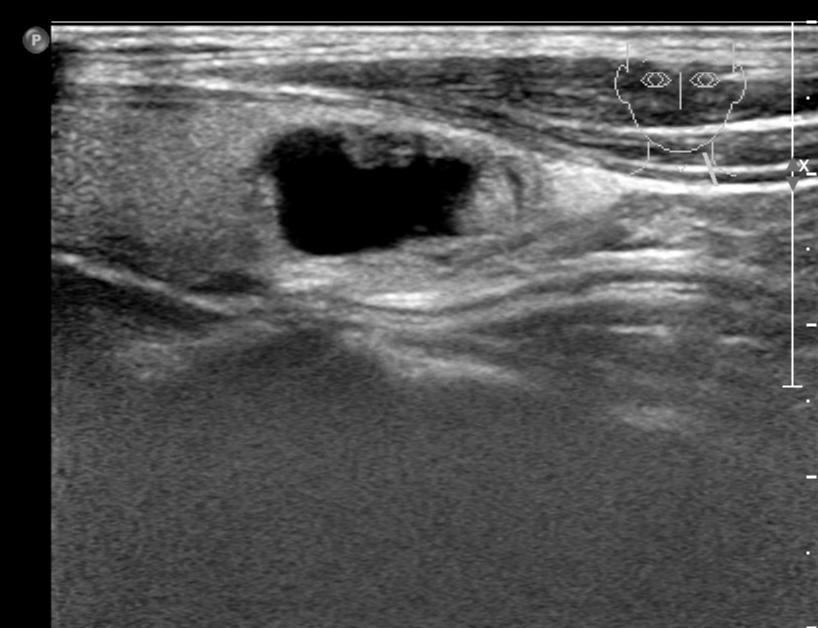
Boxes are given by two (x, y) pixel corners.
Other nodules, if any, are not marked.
Thyroid sonogram, B-mode.
At (253, 113)-(541, 268) there is a thyroid nodule that proved benign on biopsy. Its width is about a third of the image's.